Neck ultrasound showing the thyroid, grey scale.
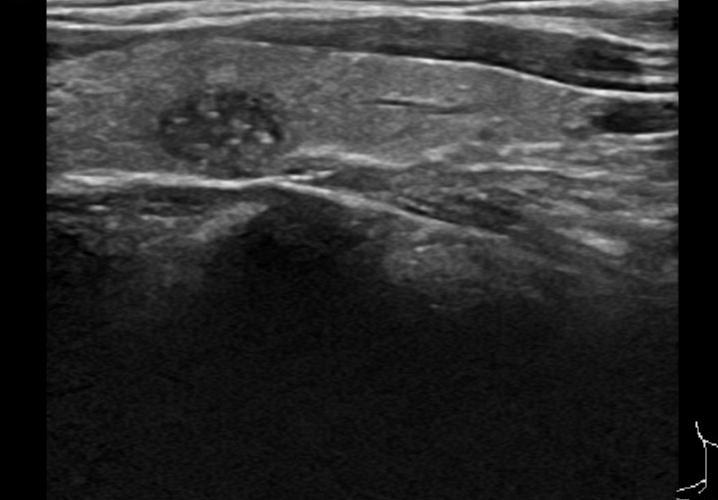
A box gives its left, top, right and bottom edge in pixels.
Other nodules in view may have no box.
Nodule: [152, 76, 299, 176]
Biopsy result: malignant